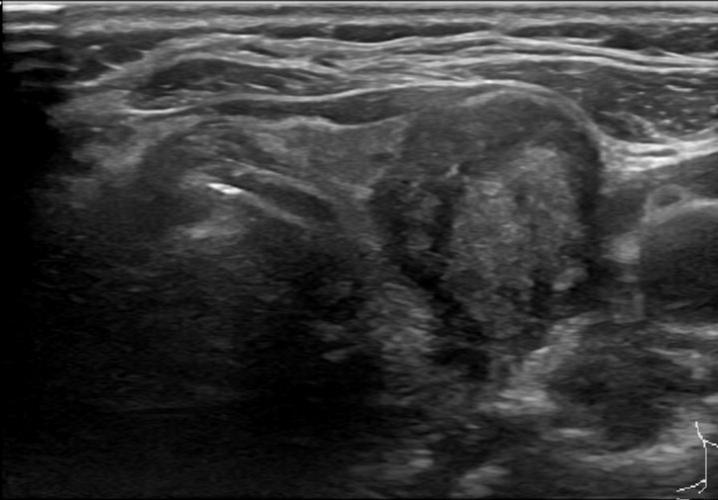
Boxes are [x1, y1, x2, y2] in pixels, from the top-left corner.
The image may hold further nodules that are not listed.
Neck ultrasound showing the thyroid, grey scale.
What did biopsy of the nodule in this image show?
Malignant on biopsy.
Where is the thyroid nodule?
[370, 78, 627, 401]